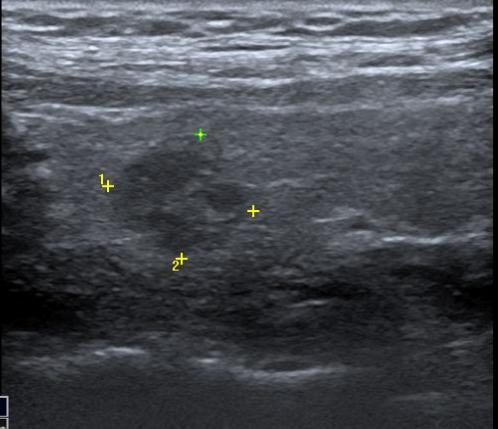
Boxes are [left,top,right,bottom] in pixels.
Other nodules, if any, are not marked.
B-mode ultrasound of the thyroid.
Thyroid nodule at [114,144,246,246]. The biopsy-confirmed diagnosis is malignant.